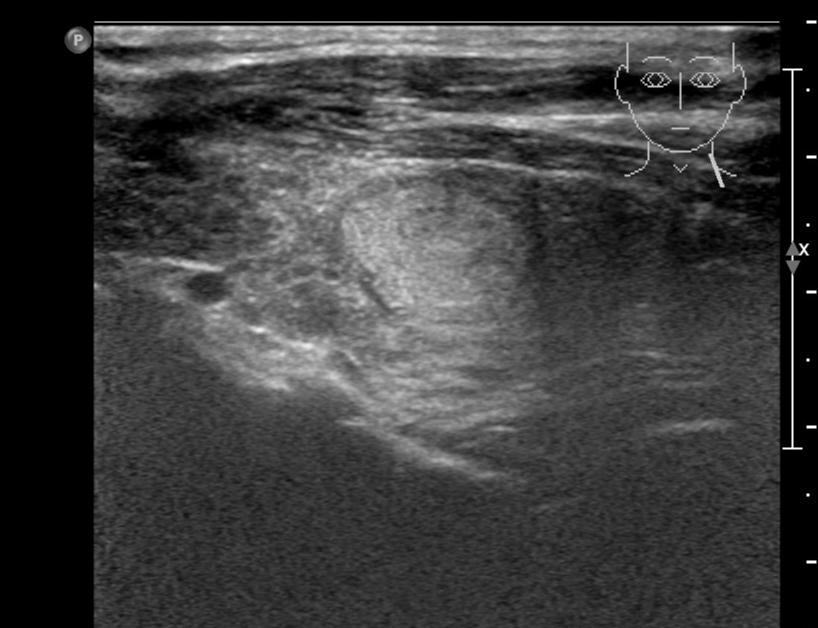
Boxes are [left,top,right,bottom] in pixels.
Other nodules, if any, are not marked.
B-mode ultrasound of the thyroid.
{"nodules": [{"box": [327,161,555,318]}], "biopsy": "benign"}